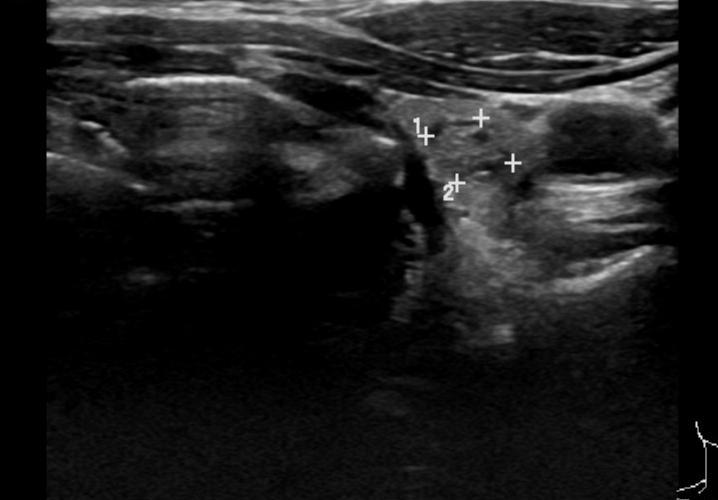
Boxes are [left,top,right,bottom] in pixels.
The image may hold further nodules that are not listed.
Grey-scale thyroid ultrasound image.
Pathology: benign
Location: [425,116,508,179]